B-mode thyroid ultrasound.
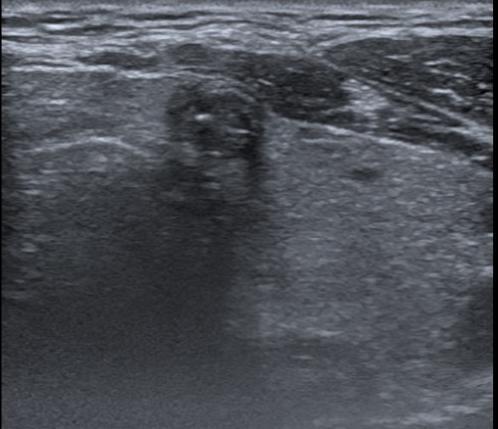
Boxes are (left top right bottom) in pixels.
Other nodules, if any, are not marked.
Findings: There is a thyroid nodule at (152 72 271 159).
Pathology: Malignant.